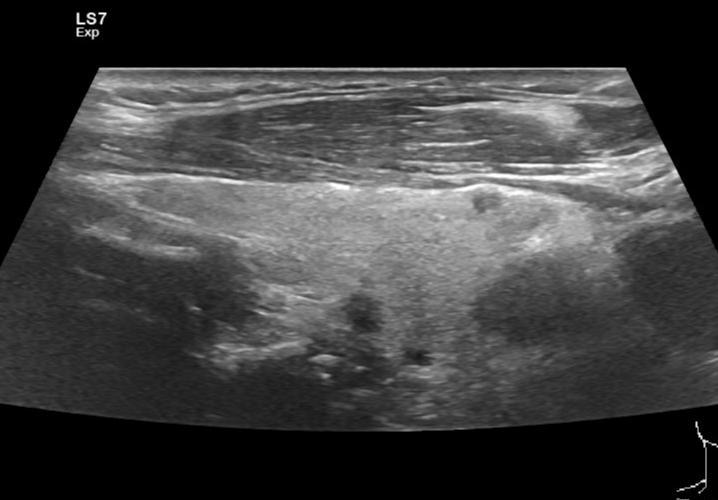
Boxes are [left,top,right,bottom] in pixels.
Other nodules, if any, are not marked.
This is a B-mode ultrasound image of the thyroid gland.
Biopsy-proven benign nodule at [338,283,389,343].